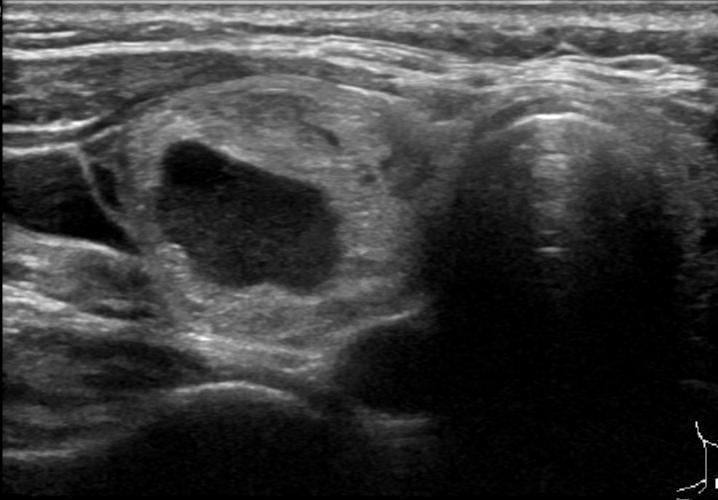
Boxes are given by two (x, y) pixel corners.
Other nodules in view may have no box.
B-mode ultrasound of the thyroid.
There is a thyroid nodule at (110, 82)-(424, 357). Biopsy showed it to be benign.